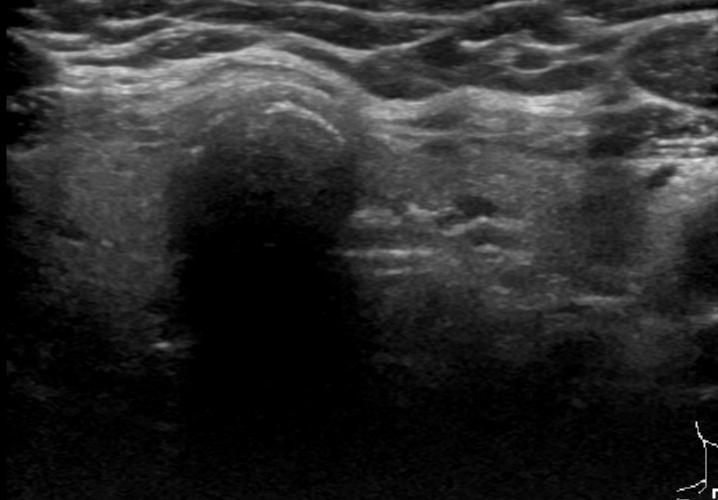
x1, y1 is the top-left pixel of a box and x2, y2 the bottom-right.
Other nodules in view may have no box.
Grey-scale thyroid ultrasound image.
Ultrasound: A thyroid nodule occupies (x1=160 y1=90 x2=359 y2=248).
Biopsy: Malignant nodule.